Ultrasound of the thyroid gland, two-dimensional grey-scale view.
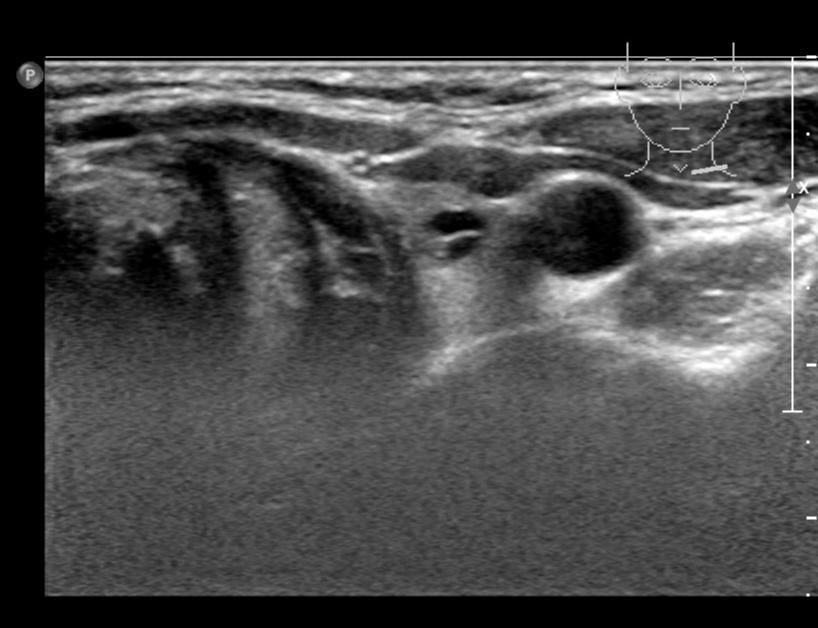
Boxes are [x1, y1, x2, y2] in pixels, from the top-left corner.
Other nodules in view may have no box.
A benign thyroid nodule, confirmed by biopsy, at [416, 197, 492, 275].